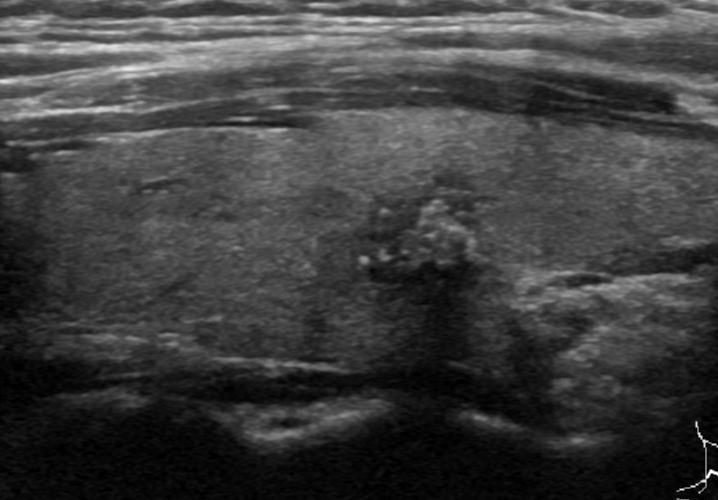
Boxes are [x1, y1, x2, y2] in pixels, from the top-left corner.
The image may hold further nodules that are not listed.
Grey-scale thyroid ultrasound image.
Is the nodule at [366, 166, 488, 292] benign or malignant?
Biopsy showed a malignant nodule.